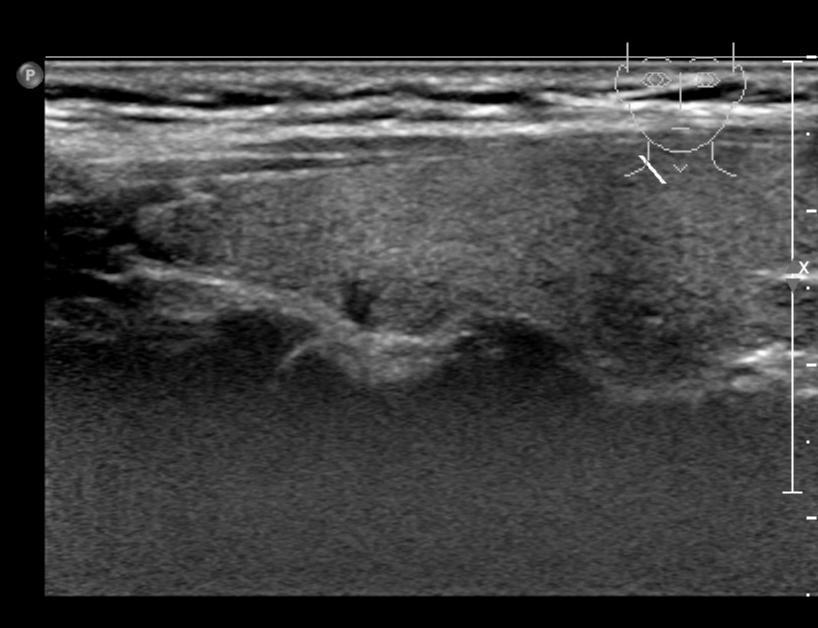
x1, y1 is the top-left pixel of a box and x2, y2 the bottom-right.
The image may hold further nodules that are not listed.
Still image from a thyroid ultrasound examination.
A thyroid nodule occupies (x1=336 y1=267 x2=385 y2=339). Its width is under a tenth of the image's. It was malignant on biopsy.